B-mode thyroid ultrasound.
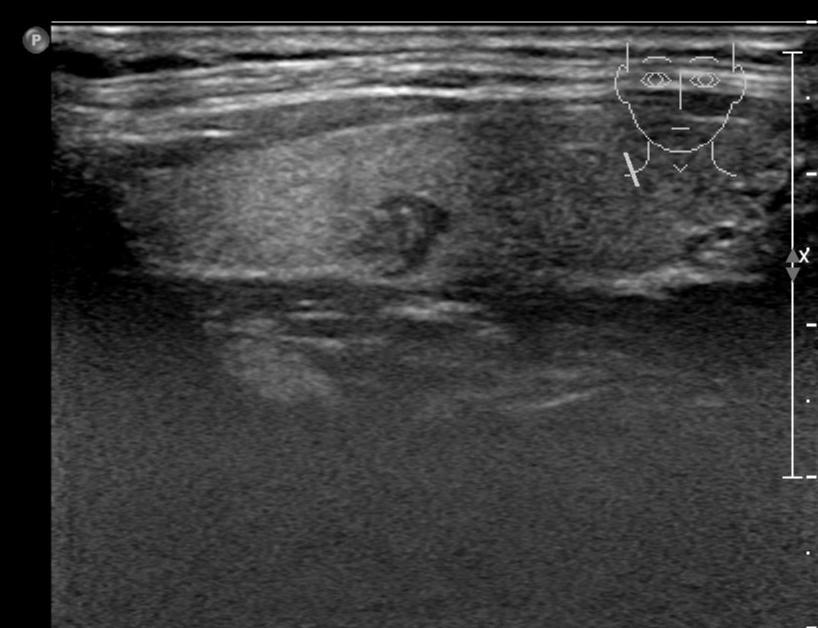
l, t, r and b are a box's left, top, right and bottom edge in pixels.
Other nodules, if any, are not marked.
FINDINGS
A nodule lies at (l=341, t=187, r=456, b=276). Its width is about an eighth of the image's.
BIOPSY
Malignant.